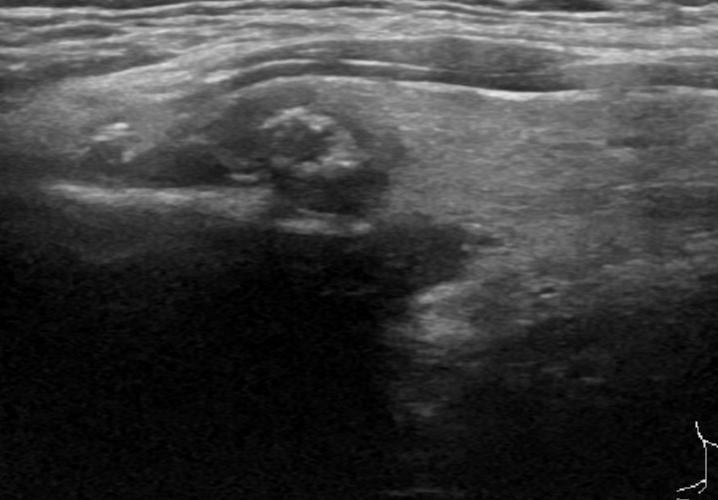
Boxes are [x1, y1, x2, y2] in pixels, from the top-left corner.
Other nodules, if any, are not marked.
B-mode thyroid ultrasound.
Location: [247, 95, 370, 198]
Pathology: malignant